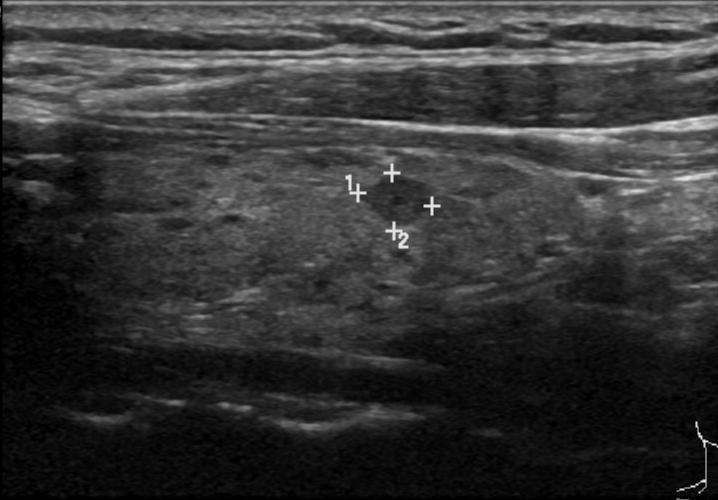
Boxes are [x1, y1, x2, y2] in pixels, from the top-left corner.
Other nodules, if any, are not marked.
Grey-scale thyroid ultrasound image.
Nodule: [364, 175, 426, 227]
Biopsy result: benign